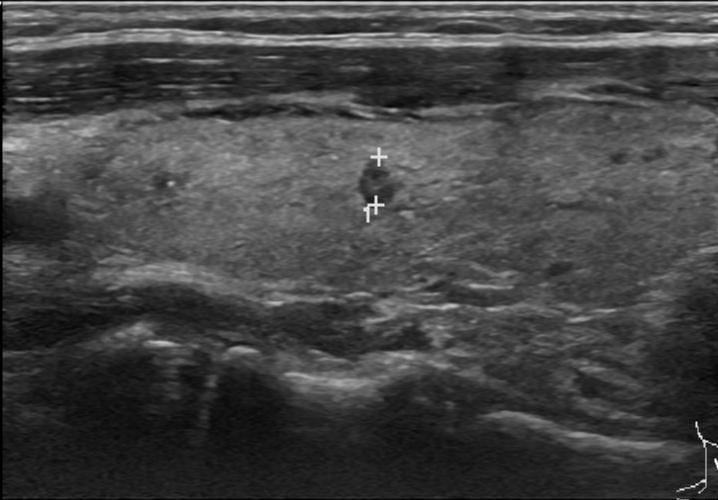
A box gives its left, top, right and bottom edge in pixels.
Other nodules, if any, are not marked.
Grey-scale thyroid ultrasound image.
Biopsy result: malignant
Nodule: [349, 156, 397, 209]